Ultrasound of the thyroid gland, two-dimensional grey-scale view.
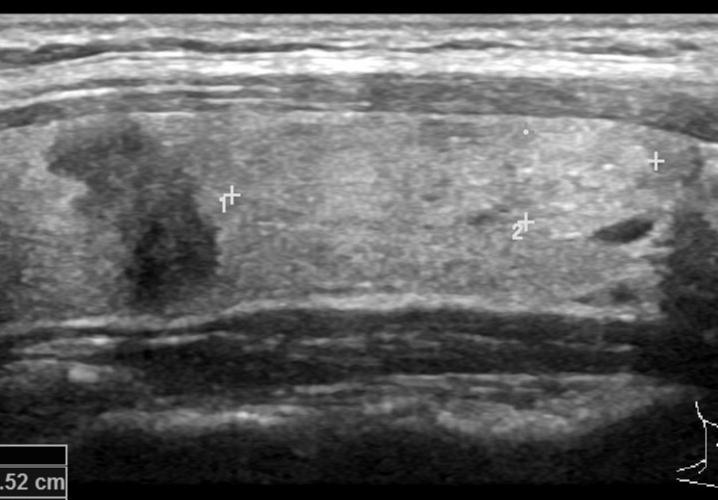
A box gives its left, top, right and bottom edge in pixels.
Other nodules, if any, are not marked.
A thyroid nodule is seen at [26, 117, 215, 331]. It was malignant on biopsy.